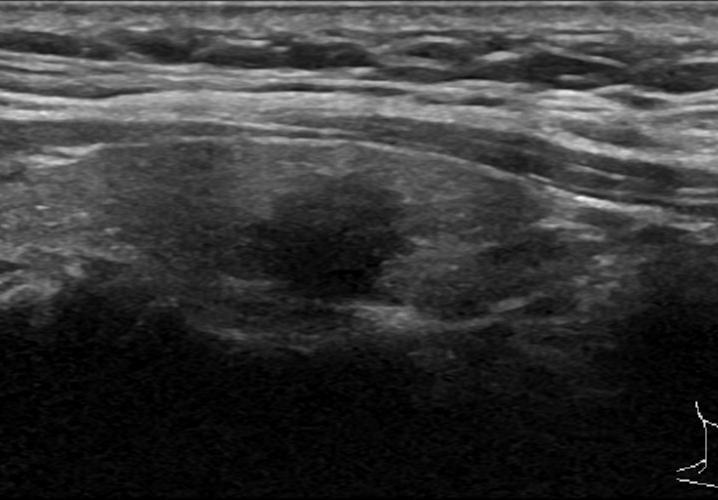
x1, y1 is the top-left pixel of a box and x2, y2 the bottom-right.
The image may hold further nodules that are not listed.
B-mode ultrasound of the thyroid.
Finding: A thyroid nodule is seen at (x1=230 y1=169 x2=420 y2=314).
Outcome: Malignant nodule.